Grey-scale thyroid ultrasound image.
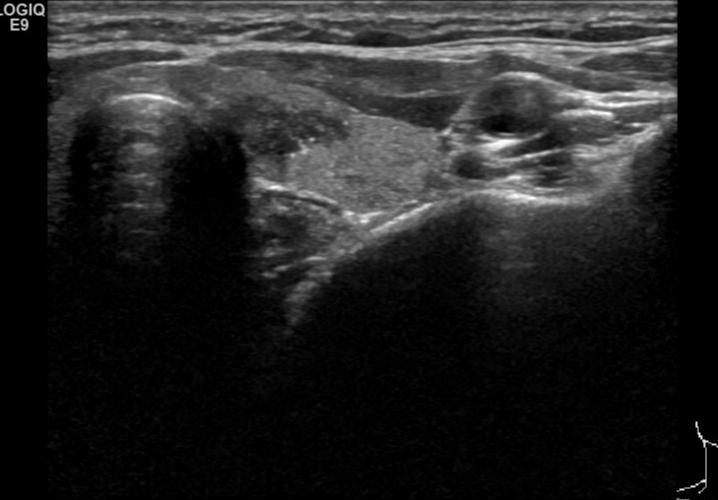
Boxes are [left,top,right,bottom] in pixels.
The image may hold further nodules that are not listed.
{"nodules": [{"box": [217,79,362,171]}], "biopsy": "malignant"}